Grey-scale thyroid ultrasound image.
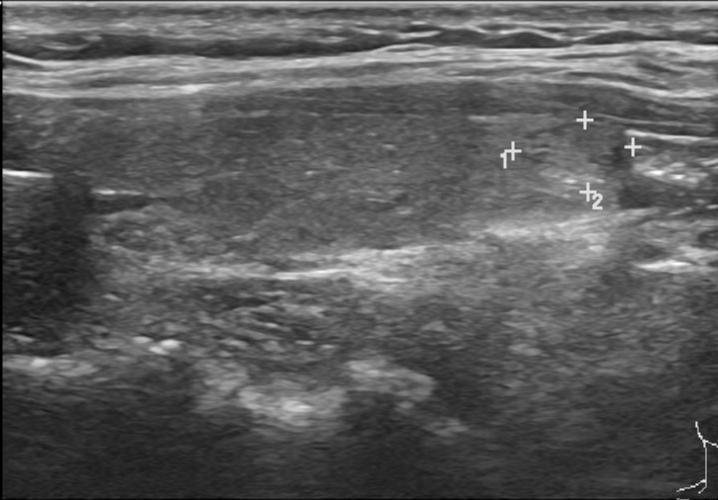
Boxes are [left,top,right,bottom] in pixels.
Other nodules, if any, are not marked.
Benign nodule (biopsy-confirmed): [511,115,627,189]. It spans about a sixth of the image width.